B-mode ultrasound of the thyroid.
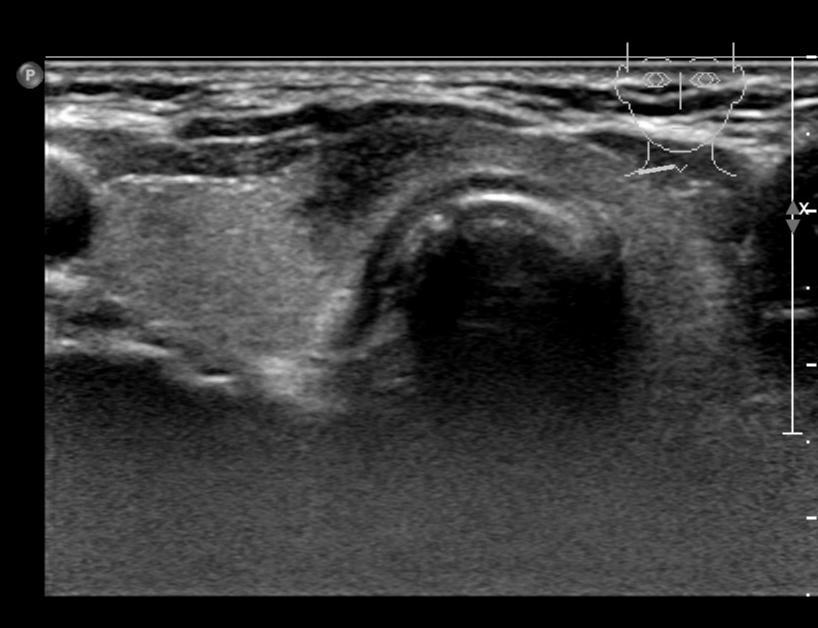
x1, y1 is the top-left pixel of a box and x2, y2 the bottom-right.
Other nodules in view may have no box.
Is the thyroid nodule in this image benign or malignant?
Malignant.
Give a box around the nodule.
At (x1=297 y1=120 x2=460 y2=258).